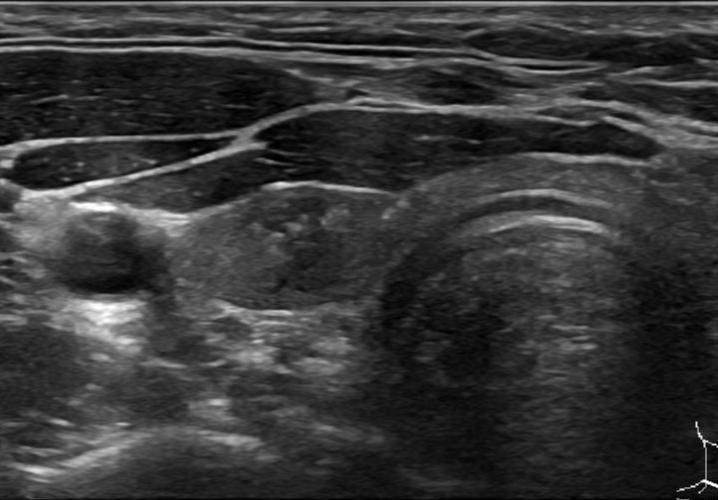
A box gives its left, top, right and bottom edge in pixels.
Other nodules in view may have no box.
Neck ultrasound showing the thyroid, grey scale.
Ultrasound: A thyroid nodule occupies [210, 184, 403, 314]. Its width is about a quarter of the image's.
Biopsy: Malignant.